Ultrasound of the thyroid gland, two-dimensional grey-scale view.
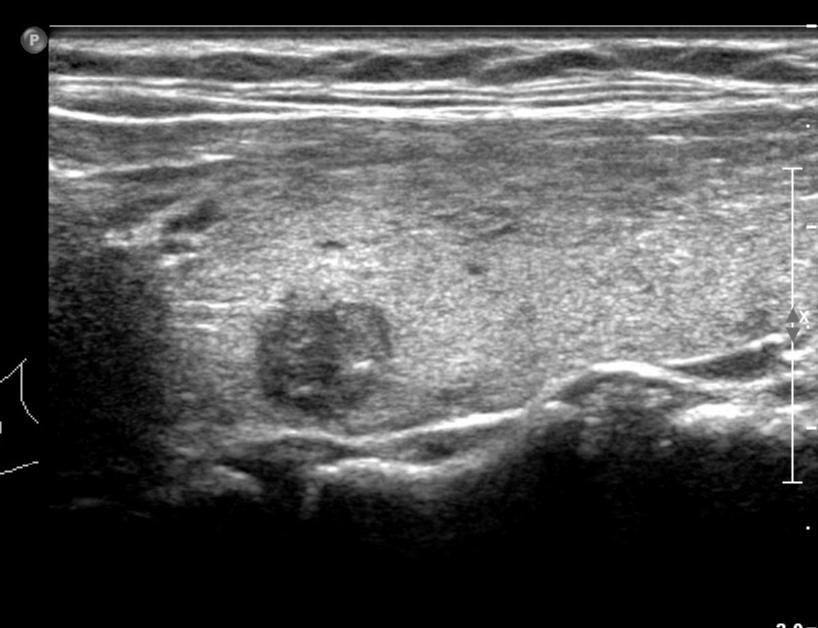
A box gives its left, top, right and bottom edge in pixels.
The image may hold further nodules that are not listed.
{"nodules": [{"box": [238, 284, 411, 438]}], "biopsy": "malignant"}